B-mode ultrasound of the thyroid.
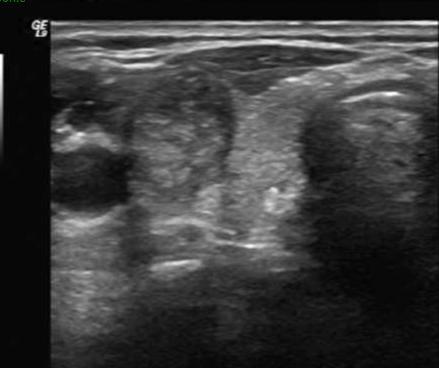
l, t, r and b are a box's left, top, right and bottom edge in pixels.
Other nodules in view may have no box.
Finding: A nodule lies at (l=120, t=70, r=248, b=203). Its width is about a quarter of the image's.
Outcome: Malignant.